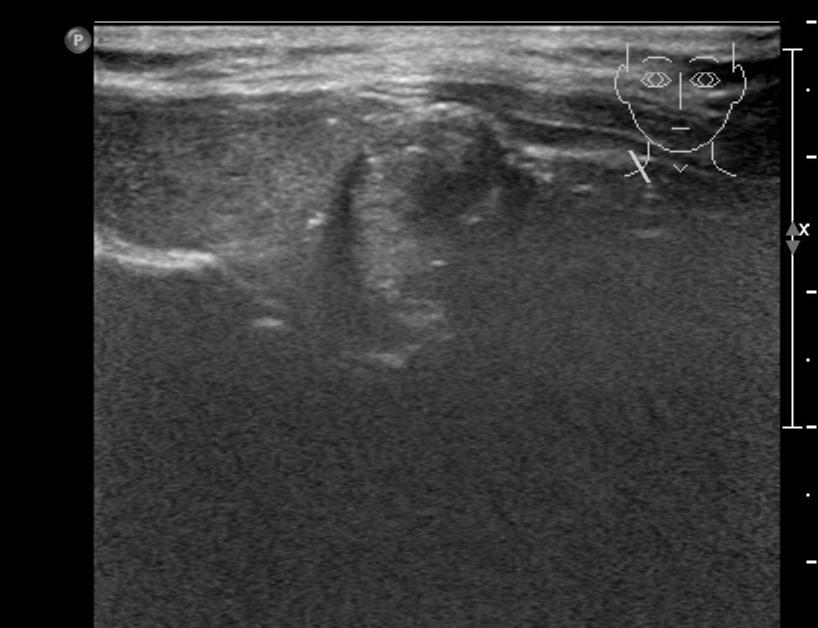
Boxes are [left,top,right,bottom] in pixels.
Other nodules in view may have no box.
Still image from a thyroid ultrasound examination.
At [322,85,534,357] there is a thyroid nodule that proved malignant on biopsy. Its width is about a quarter of the image's.